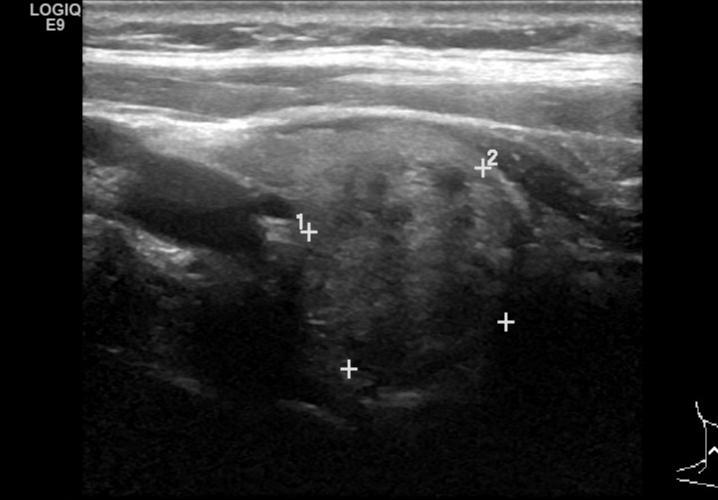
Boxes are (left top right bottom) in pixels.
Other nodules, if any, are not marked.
Still image from a thyroid ultrasound examination.
A nodule lies at (304 160 502 364). The biopsy-confirmed diagnosis is malignant.